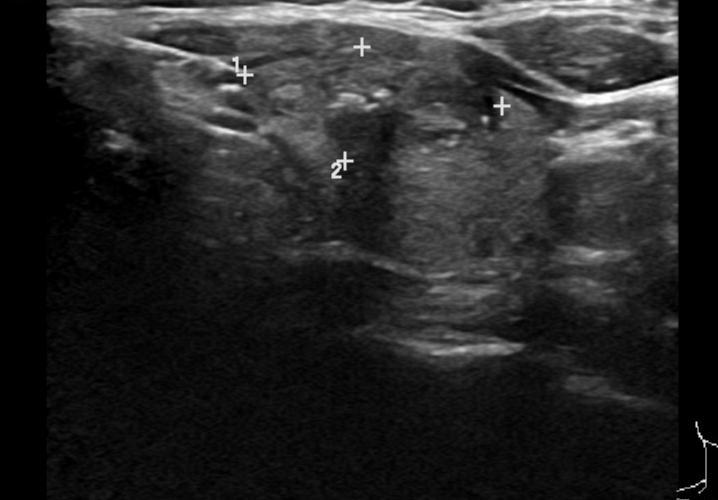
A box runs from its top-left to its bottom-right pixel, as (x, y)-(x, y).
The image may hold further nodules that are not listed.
This is a B-mode ultrasound image of the thyroid gland.
nodule box: (256, 46)-(489, 151)
biopsy: benign